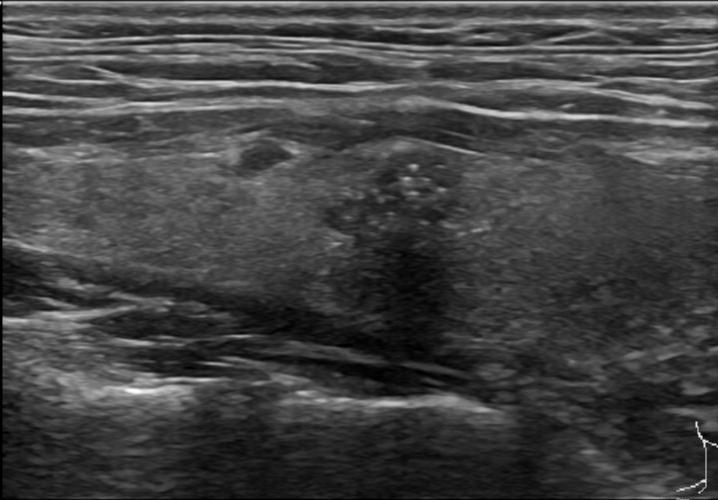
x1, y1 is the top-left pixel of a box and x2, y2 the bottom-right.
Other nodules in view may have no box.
Thyroid sonogram, B-mode.
A thyroid nodule occupies (x1=308 y1=140 x2=481 y2=264). Biopsy showed it to be malignant.